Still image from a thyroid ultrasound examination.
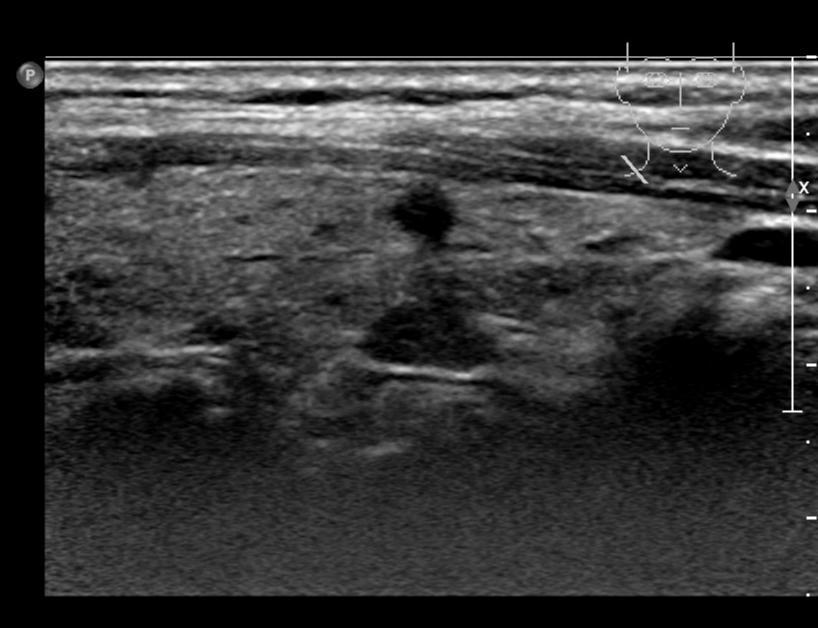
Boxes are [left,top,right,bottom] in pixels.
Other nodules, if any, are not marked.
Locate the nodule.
The nodule is at [378,173,462,261].
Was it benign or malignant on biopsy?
It was malignant on biopsy.